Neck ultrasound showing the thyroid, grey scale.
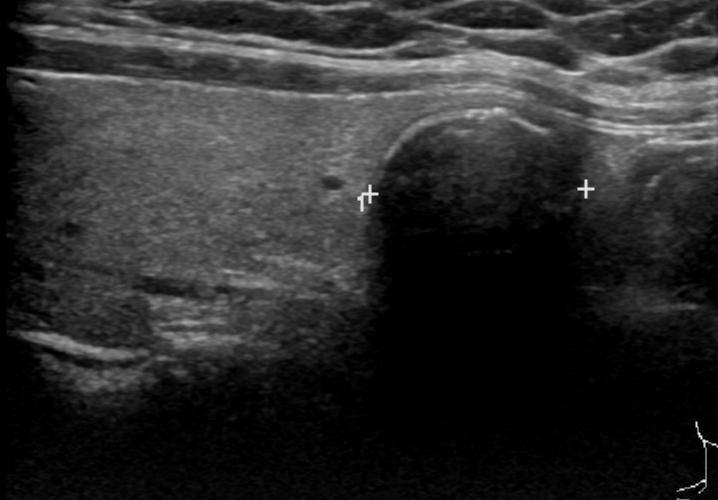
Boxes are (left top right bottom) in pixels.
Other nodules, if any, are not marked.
Ultrasound: A nodule lies at (365 95 582 291).
Biopsy: Malignant nodule.